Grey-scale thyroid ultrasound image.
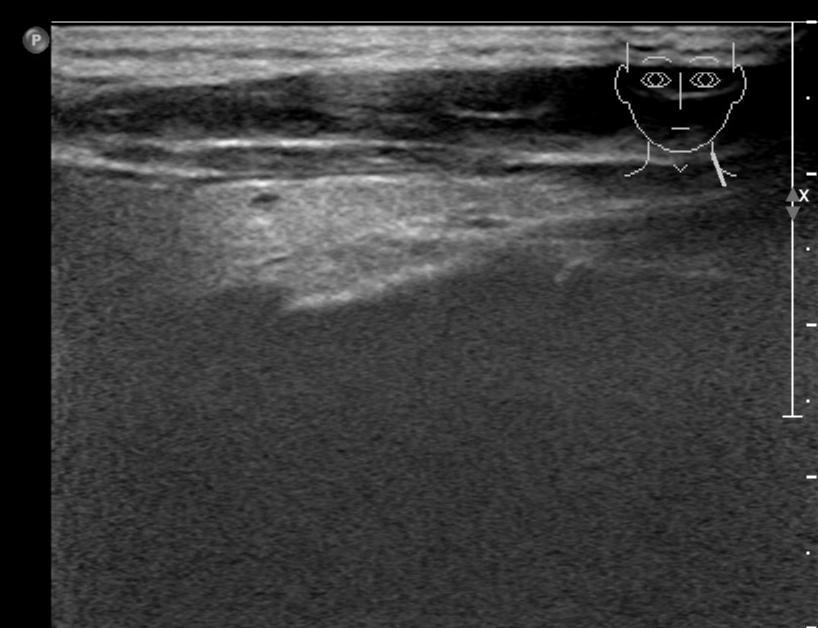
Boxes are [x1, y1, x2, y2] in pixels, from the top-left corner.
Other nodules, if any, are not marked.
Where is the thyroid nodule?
The nodule is at [248, 186, 282, 213].
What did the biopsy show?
It was benign on biopsy.